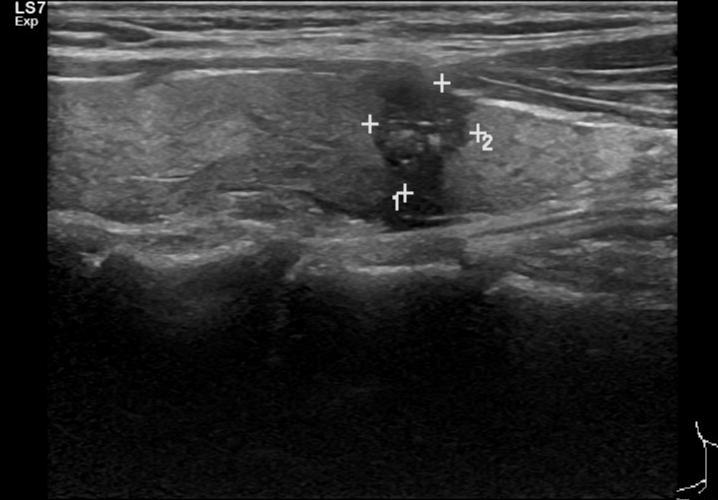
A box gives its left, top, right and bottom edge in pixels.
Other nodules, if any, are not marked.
B-mode ultrasound of the thyroid.
Nodule: [380, 79, 472, 200]
Biopsy result: malignant